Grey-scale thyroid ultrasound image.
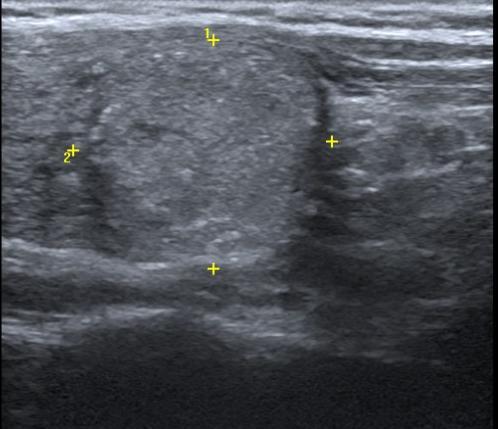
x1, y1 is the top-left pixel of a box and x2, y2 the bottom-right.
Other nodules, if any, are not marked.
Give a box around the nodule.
(x1=78 y1=41 x2=331 y2=269)
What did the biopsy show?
It was benign on biopsy.